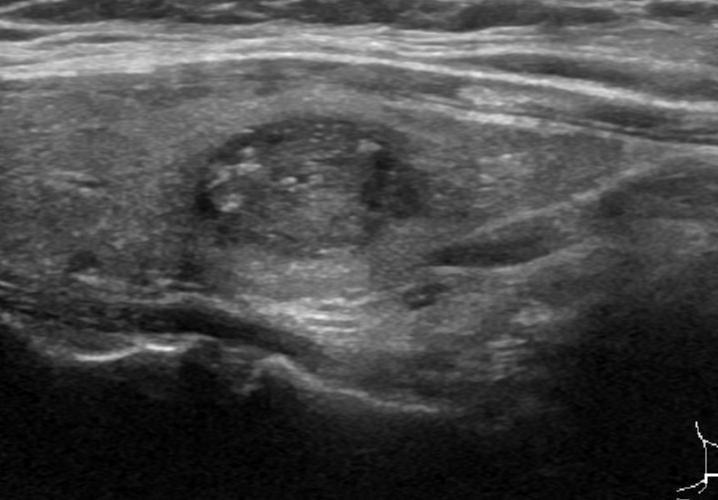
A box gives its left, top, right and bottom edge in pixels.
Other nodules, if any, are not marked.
Thyroid sonogram, B-mode.
nodule box: [191, 105, 423, 265]
biopsy: malignant